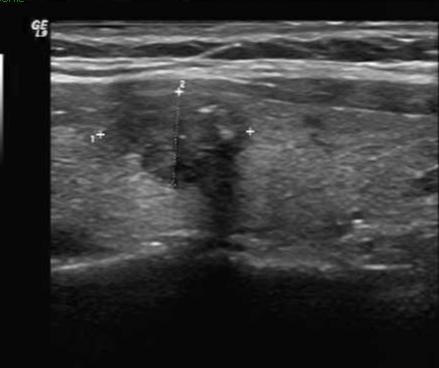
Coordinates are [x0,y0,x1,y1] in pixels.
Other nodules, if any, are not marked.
This is a B-mode ultrasound image of the thyroid gland.
FINDINGS
A thyroid nodule is seen at [101,94,252,189].
BIOPSY
Malignant.